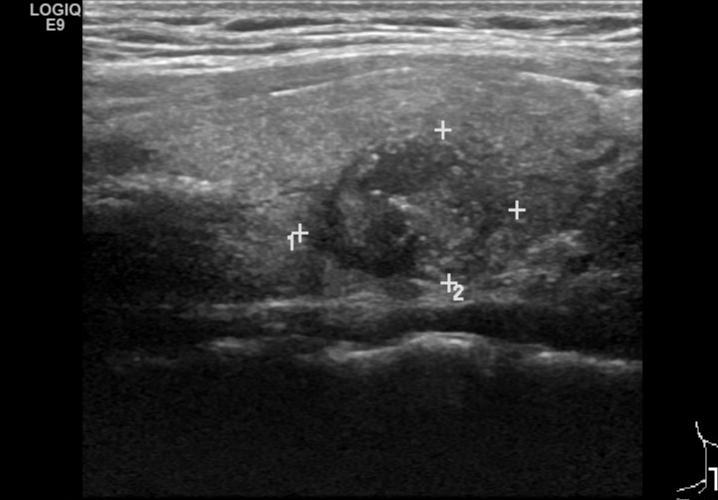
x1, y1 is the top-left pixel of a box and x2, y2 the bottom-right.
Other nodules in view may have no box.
Ultrasound of the thyroid gland, two-dimensional grey-scale view.
Thyroid nodule at (x1=308 y1=130 x2=515 y2=284). Biopsy result: malignant.